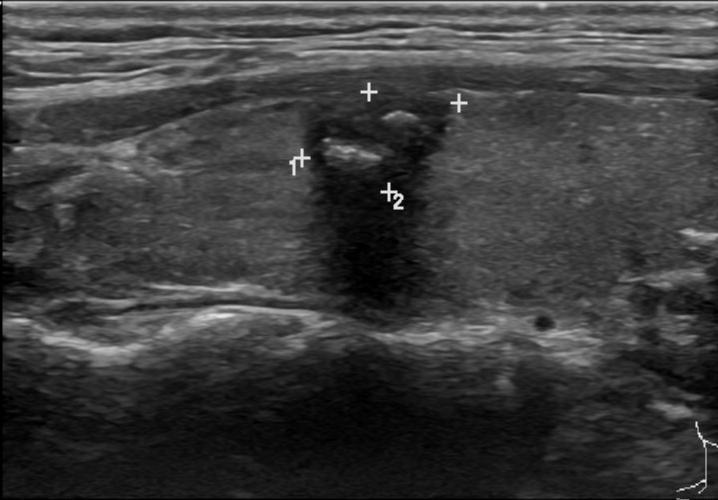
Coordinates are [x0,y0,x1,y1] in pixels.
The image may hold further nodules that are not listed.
B-mode thyroid ultrasound.
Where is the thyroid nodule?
[303,94,458,188]
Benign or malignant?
Malignant.